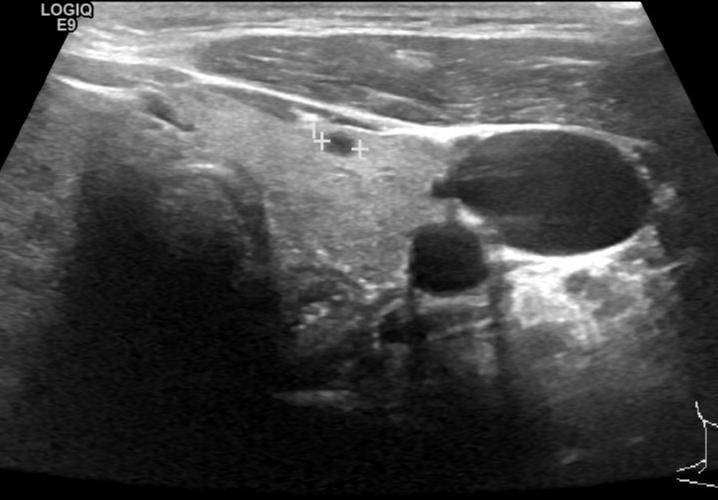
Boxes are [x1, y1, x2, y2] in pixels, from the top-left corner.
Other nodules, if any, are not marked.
This is a B-mode ultrasound image of the thyroid gland.
At [324, 119, 356, 160] there is a thyroid nodule that proved benign on biopsy.